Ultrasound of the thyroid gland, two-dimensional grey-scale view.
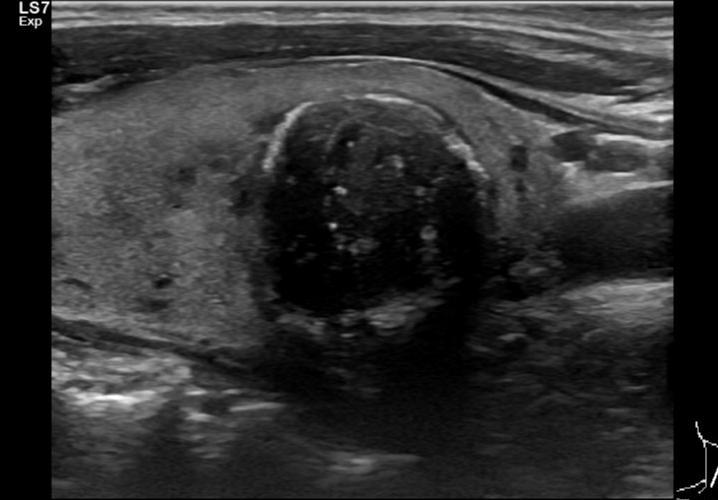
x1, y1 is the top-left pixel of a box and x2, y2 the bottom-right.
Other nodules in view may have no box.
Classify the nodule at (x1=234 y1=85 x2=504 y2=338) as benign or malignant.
Malignant on biopsy.